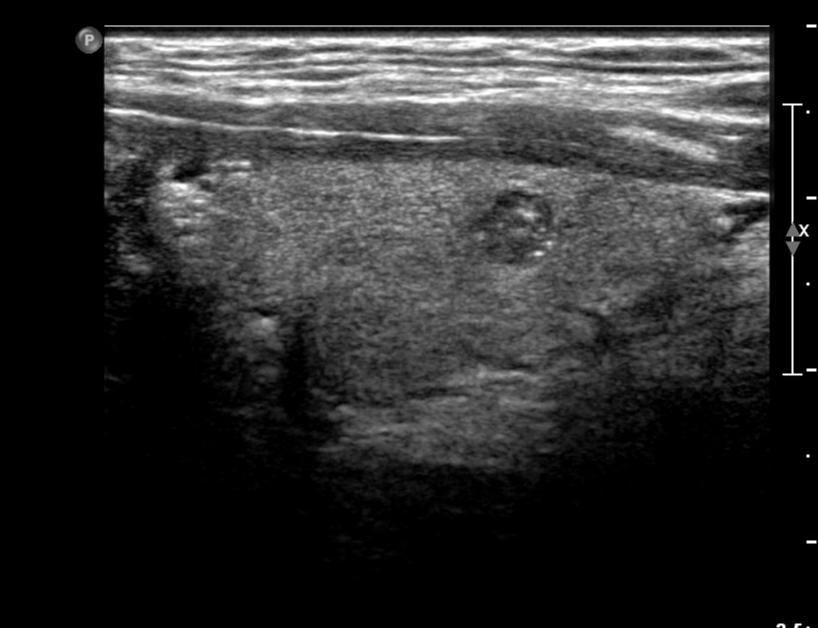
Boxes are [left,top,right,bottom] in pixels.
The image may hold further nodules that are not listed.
B-mode ultrasound of the thyroid.
Finding: There is a thyroid nodule at [470,179,561,277]. It spans about a tenth of the image width.
Outcome: Malignant nodule.